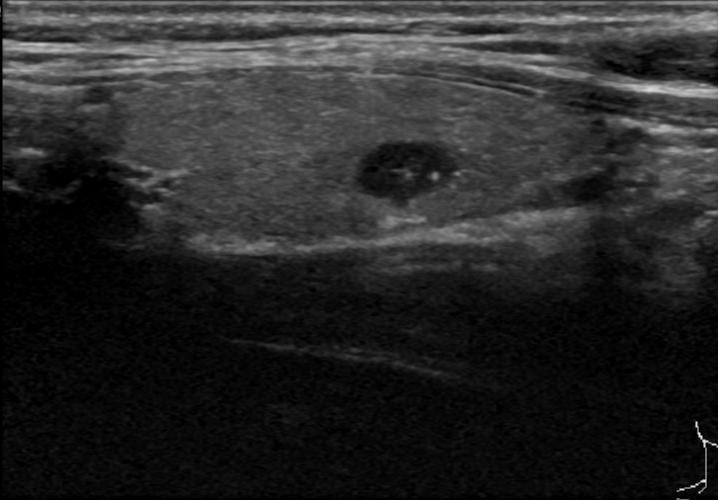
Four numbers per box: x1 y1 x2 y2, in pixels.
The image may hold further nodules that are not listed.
B-mode thyroid ultrasound.
Findings: The nodule is at (349 135 461 211).
Pathology: Benign.